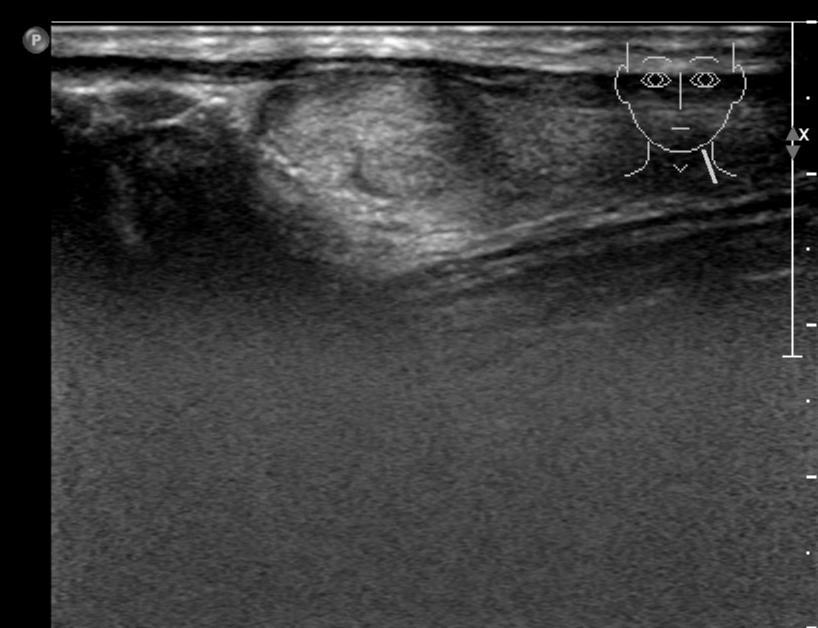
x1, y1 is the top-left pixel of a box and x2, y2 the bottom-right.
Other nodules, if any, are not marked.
Grey-scale thyroid ultrasound image.
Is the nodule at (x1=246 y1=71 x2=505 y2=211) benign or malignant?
Benign.